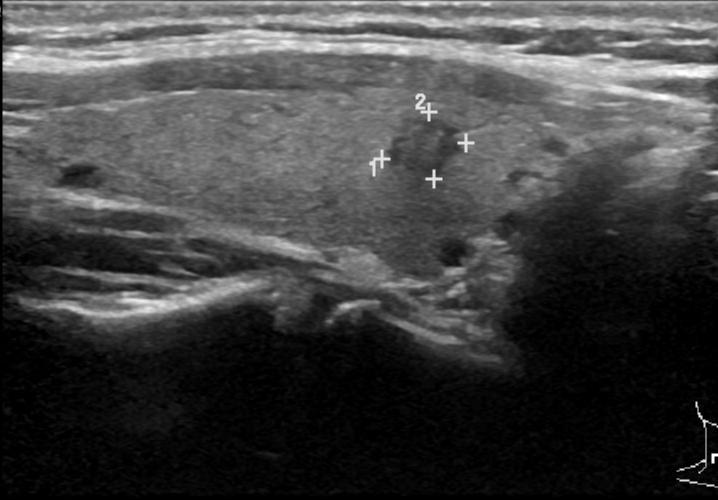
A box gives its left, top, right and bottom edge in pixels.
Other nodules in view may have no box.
Ultrasound of the thyroid gland, two-dimensional grey-scale view.
{"nodules": [{"box": [389, 111, 461, 172]}], "biopsy": "malignant"}